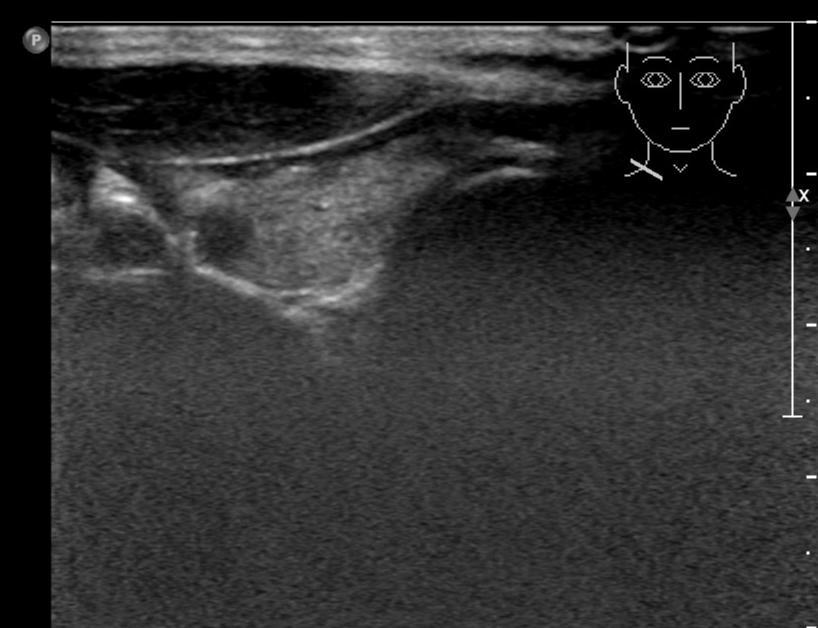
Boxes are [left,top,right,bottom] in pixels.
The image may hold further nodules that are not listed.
Still image from a thyroid ultrasound examination.
A malignant thyroid nodule, confirmed by biopsy, at [187,193,260,272]. It spans less than a tenth of the image width.